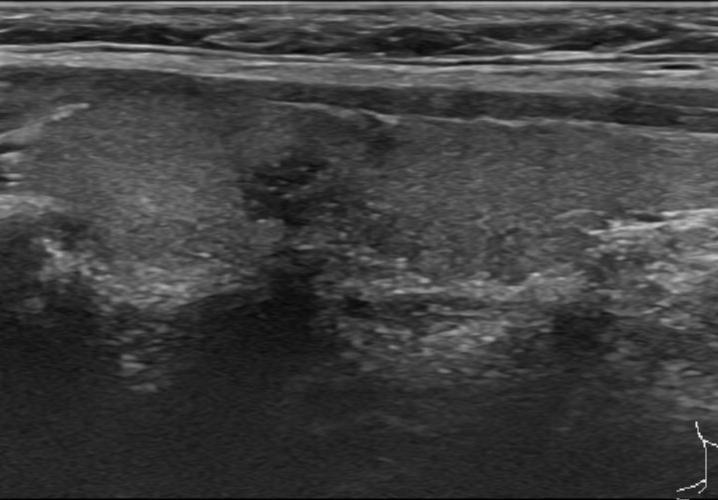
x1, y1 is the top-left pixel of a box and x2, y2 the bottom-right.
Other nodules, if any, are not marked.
Neck ultrasound showing the thyroid, grey scale.
FINDINGS
There is a thyroid nodule at (x1=227 y1=138 x2=371 y2=240).
BIOPSY
Malignant nodule.